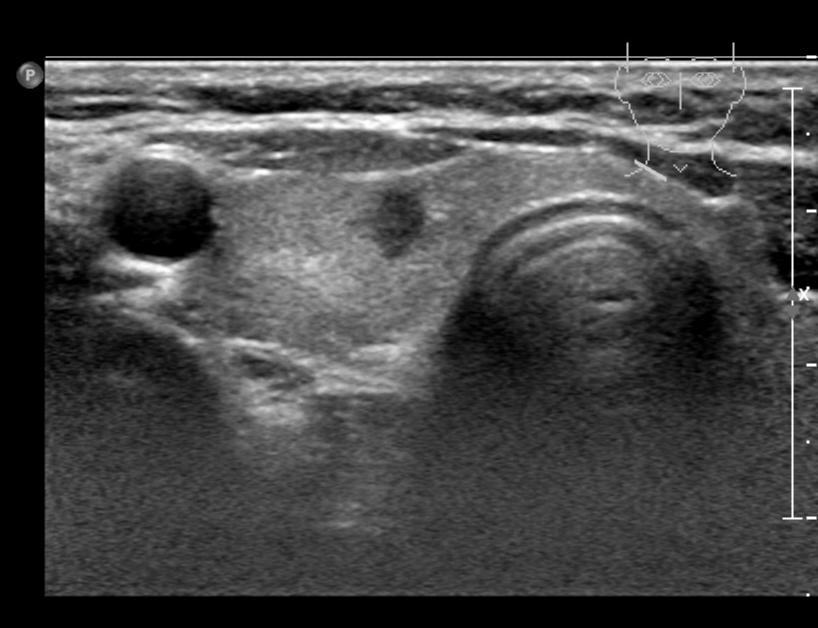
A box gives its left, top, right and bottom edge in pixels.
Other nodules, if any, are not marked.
Thyroid sonogram, B-mode.
Finding: A thyroid nodule occupies [360, 180, 434, 274].
Outcome: Malignant.